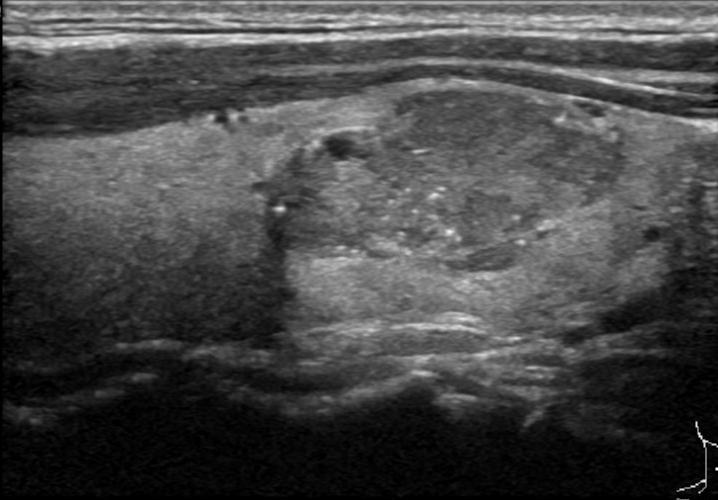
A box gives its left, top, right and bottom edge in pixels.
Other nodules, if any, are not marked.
Thyroid sonogram, B-mode.
Biopsy result: malignant
Nodule: [252, 79, 631, 280]